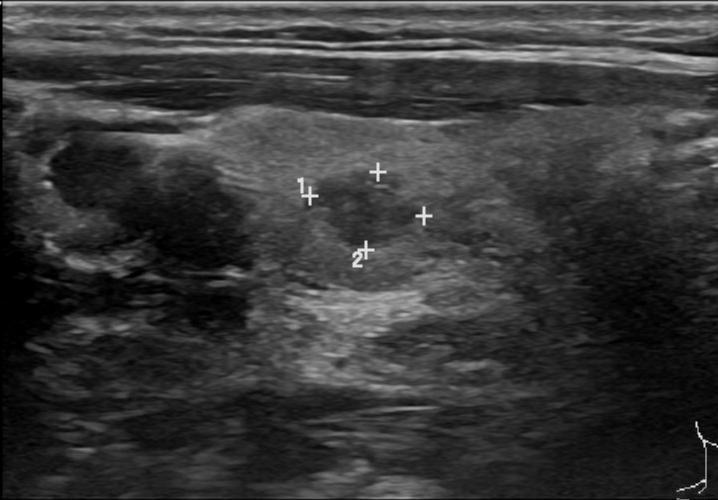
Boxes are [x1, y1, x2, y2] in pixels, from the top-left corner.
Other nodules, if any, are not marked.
This is a B-mode ultrasound image of the thyroid gland.
{"nodules": [{"box": [308, 163, 430, 255]}], "biopsy": "malignant"}